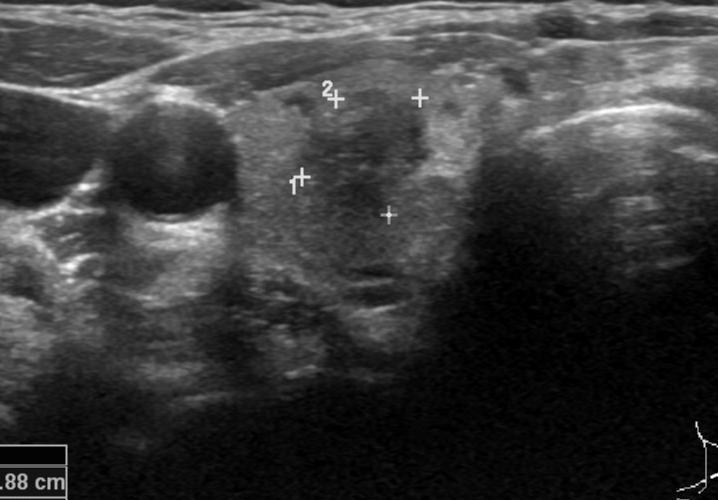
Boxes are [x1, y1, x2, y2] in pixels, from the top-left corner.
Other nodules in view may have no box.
This is a B-mode ultrasound image of the thyroid gland.
Biopsy-proven malignant nodule at [303, 99, 432, 210]. Its width is about a sixth of the image's.